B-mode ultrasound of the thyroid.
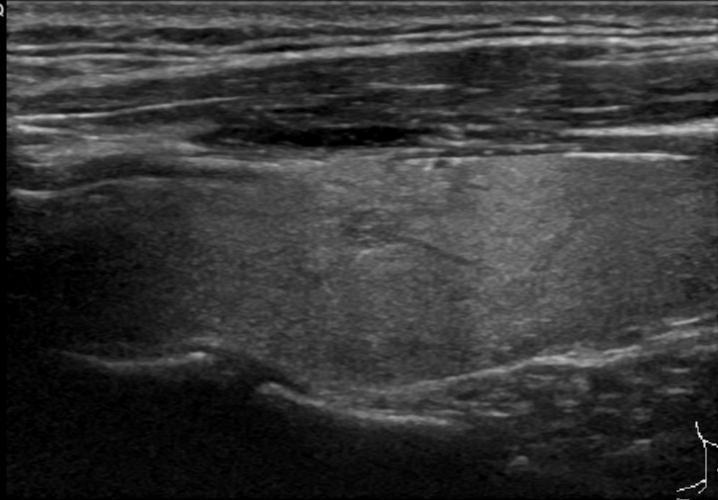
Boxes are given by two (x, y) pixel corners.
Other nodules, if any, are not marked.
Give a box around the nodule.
At (337, 202)-(405, 254).
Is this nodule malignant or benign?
It was benign on biopsy.